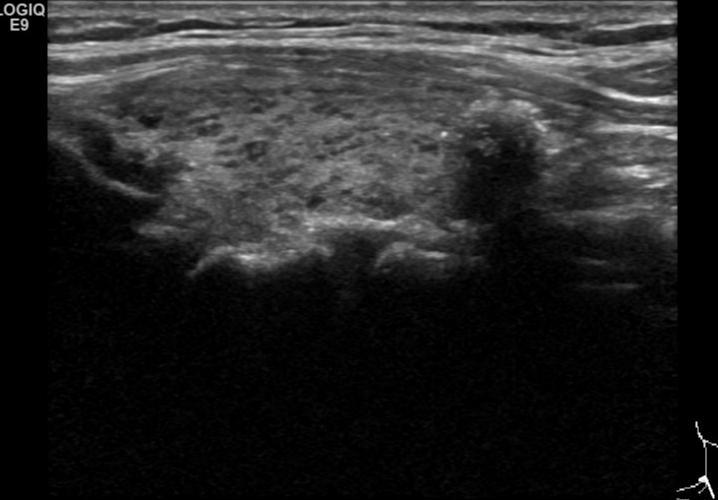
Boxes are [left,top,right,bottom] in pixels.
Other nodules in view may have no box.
B-mode ultrasound of the thyroid.
{"nodules": [{"box": [433,76,568,220]}], "biopsy": "malignant"}